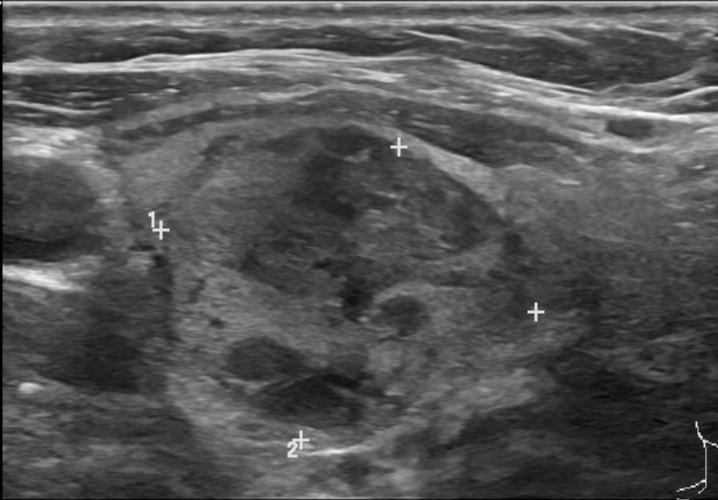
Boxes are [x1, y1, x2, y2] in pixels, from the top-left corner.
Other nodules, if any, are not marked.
Still image from a thyroid ultrasound examination.
There is a thyroid nodule at [163, 120, 528, 446]. Biopsy confirmed a benign nodule.